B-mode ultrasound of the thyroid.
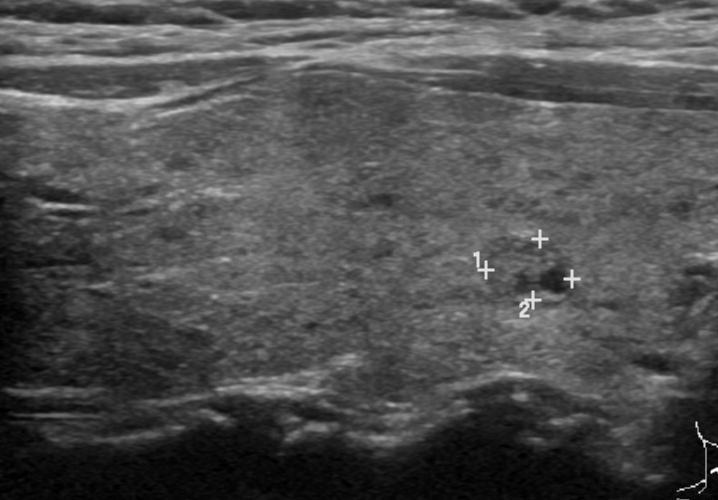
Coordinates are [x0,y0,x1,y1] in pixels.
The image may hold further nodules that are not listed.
Finding: A thyroid nodule occupies [488,240,568,296].
Outcome: Benign.